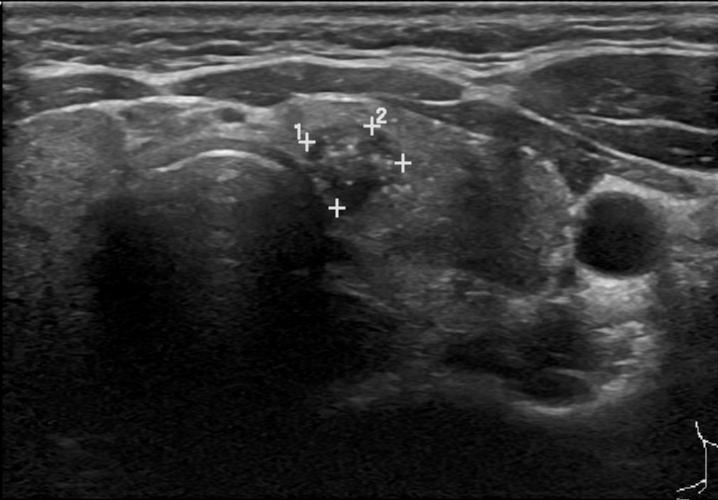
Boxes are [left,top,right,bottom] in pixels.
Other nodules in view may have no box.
Neck ultrasound showing the thyroid, grey scale.
A thyroid nodule is seen at [309,119,389,199]. Biopsy result: malignant.